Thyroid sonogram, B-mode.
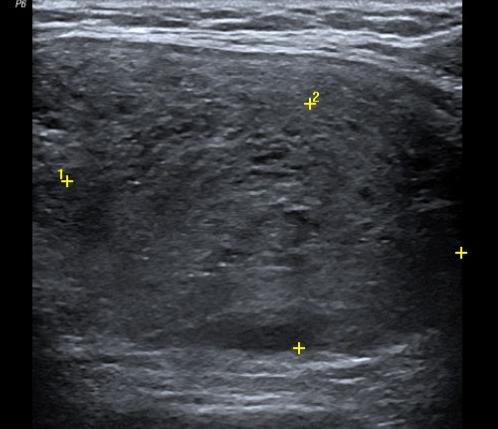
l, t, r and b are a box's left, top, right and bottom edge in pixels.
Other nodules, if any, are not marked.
Ultrasound: A thyroid nodule is seen at (l=80, t=107, r=445, b=346). Its width is about three quarters of the image's.
Biopsy: Benign.